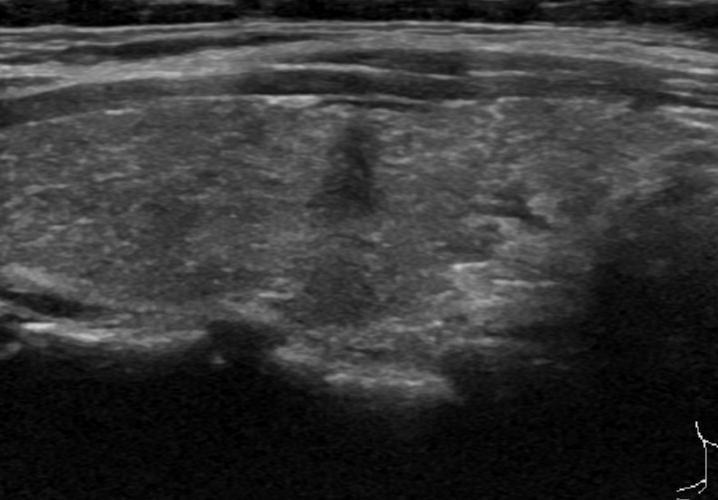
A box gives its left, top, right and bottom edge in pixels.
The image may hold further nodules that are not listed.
Grey-scale thyroid ultrasound image.
A thyroid nodule is seen at [305, 109, 398, 229]. It was malignant on biopsy.